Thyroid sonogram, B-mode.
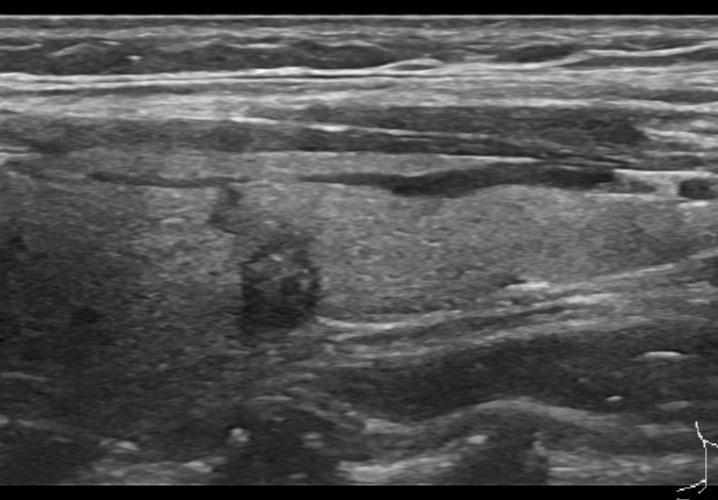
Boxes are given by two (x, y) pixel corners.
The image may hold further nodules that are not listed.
Thyroid nodule at (228, 229)-(326, 336). Biopsy showed it to be malignant.